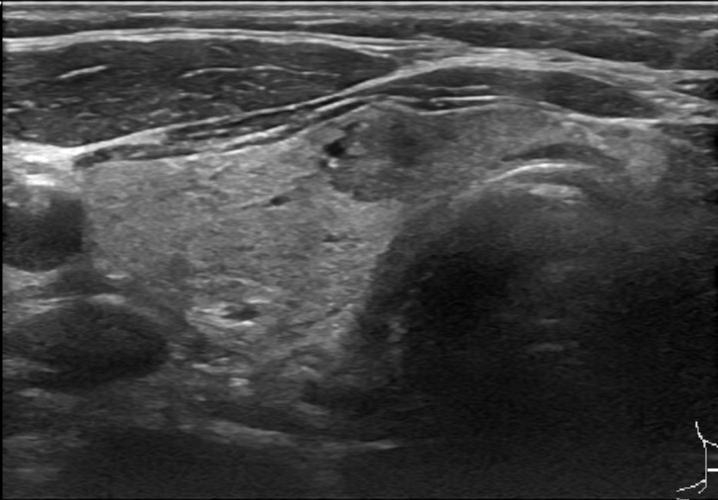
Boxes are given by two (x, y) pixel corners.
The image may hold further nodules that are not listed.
Grey-scale thyroid ultrasound image.
nodule box: (319, 92)-(551, 209)
biopsy: malignant